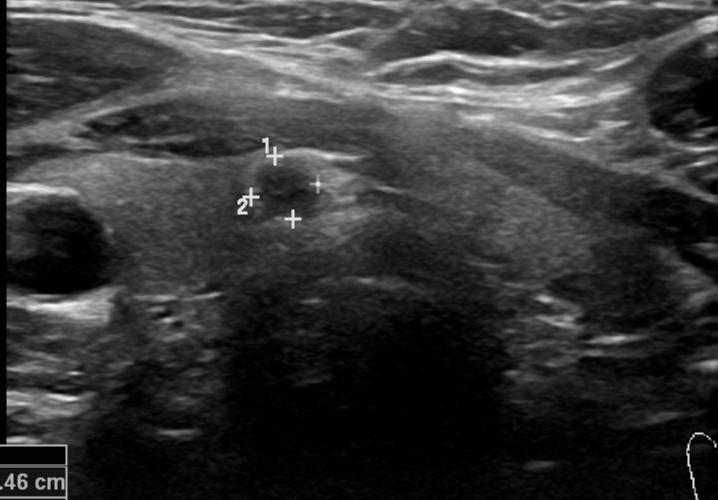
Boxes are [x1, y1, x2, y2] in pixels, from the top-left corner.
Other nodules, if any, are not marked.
Grey-scale thyroid ultrasound image.
{"nodules": [{"box": [252, 163, 312, 219]}], "biopsy": "benign"}